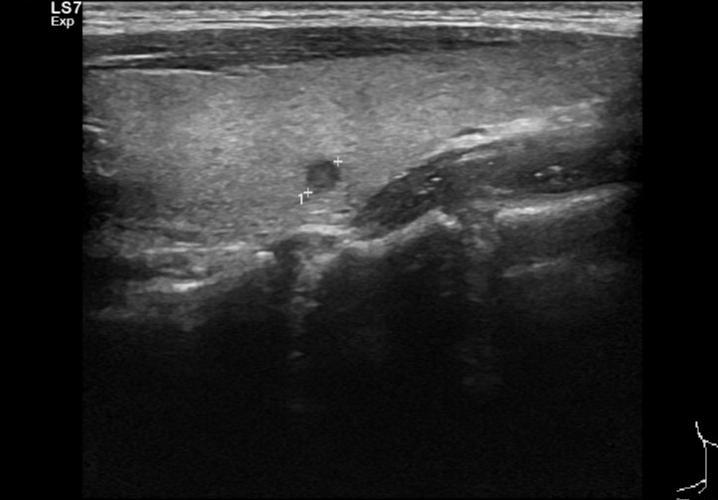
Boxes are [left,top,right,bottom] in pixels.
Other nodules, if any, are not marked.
B-mode ultrasound of the thyroid.
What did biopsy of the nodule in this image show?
Benign on biopsy.
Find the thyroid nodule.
At [305,157,345,195].